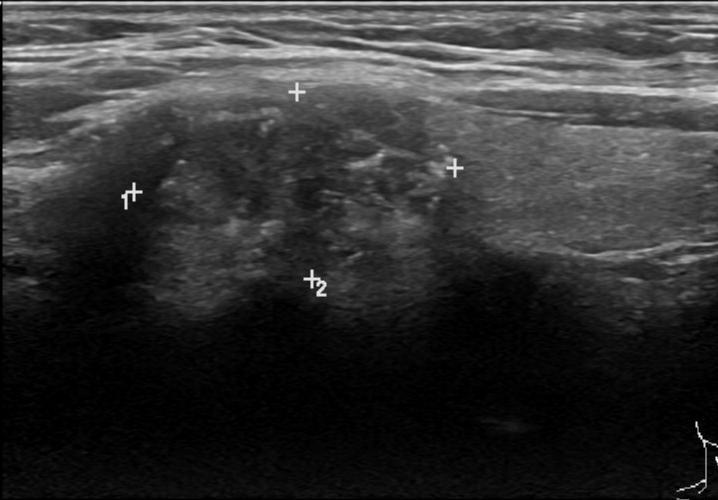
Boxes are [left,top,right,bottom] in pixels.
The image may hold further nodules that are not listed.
Thyroid sonogram, B-mode.
A thyroid nodule is seen at [156,99,445,275]. It was malignant on biopsy.